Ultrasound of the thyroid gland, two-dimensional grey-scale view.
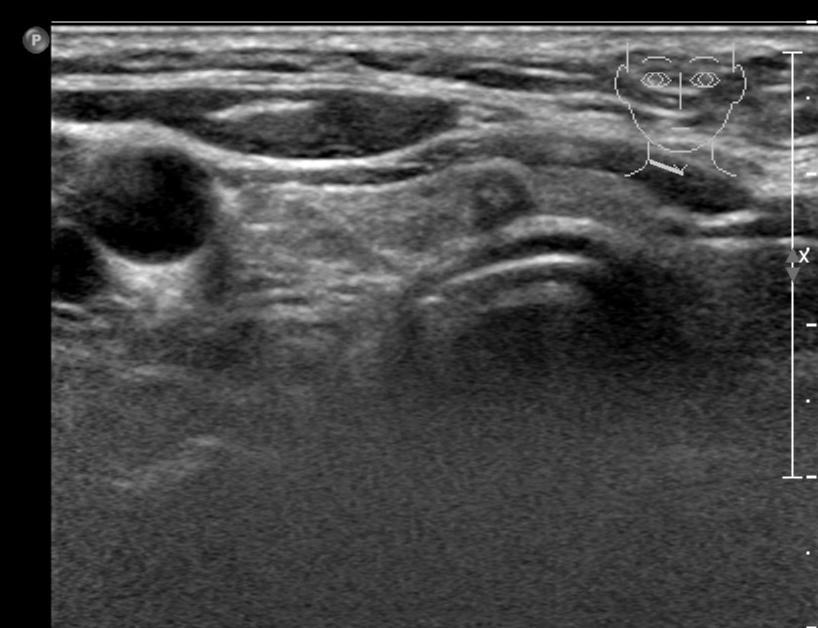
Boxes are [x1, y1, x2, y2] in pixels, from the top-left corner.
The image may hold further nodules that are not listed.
A thyroid nodule is seen at [466, 159, 534, 240]. Biopsy result: malignant.